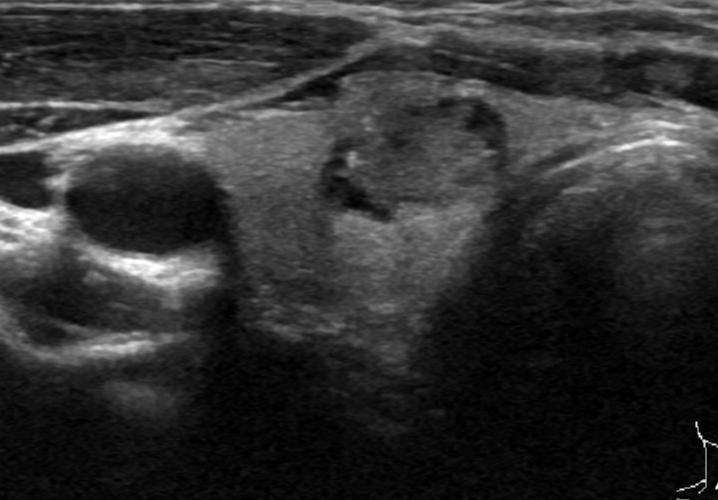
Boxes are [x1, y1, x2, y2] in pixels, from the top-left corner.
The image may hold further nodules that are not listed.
B-mode thyroid ultrasound.
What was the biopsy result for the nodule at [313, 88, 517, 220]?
Biopsy showed a malignant nodule.